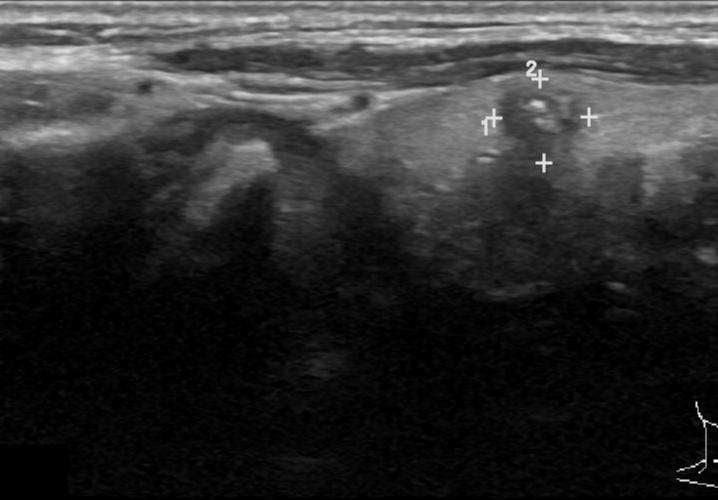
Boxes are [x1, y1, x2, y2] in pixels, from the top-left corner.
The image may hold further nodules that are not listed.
B-mode ultrasound of the thyroid.
There is a thyroid nodule at [496, 86, 587, 151]. Its width is about an eighth of the image's. Biopsy result: malignant.